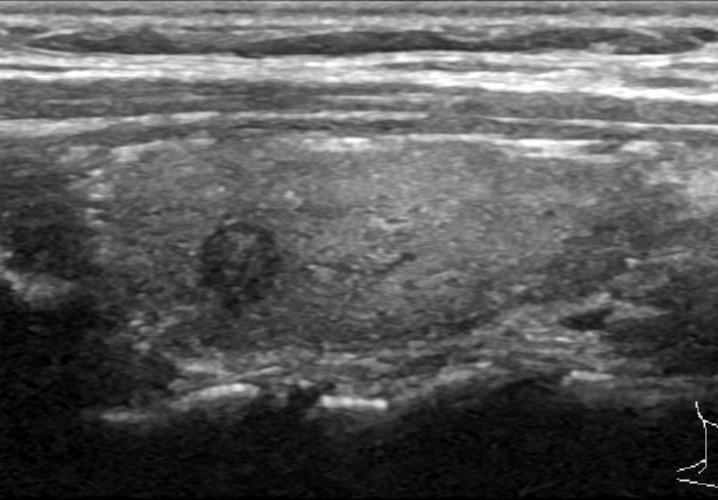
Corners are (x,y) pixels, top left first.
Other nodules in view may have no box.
Thyroid sonogram, B-mode.
The nodule is at (184,214) to (288,321). Biopsy showed it to be malignant.